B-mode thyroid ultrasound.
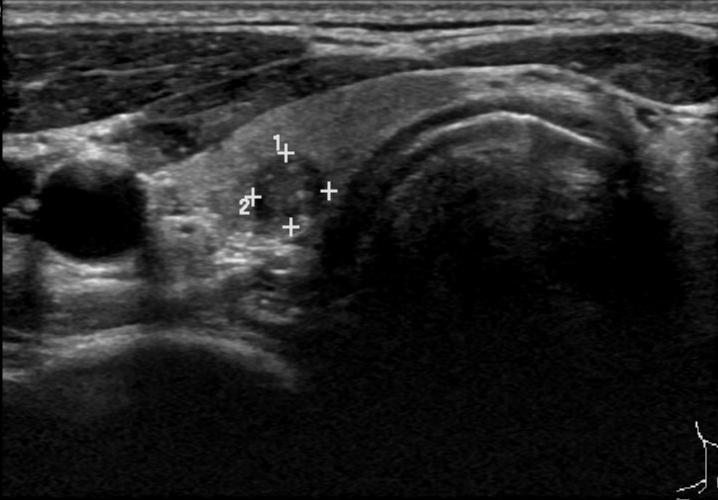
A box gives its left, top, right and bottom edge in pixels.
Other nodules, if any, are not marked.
Pathology: malignant
Location: [252, 153, 321, 222]